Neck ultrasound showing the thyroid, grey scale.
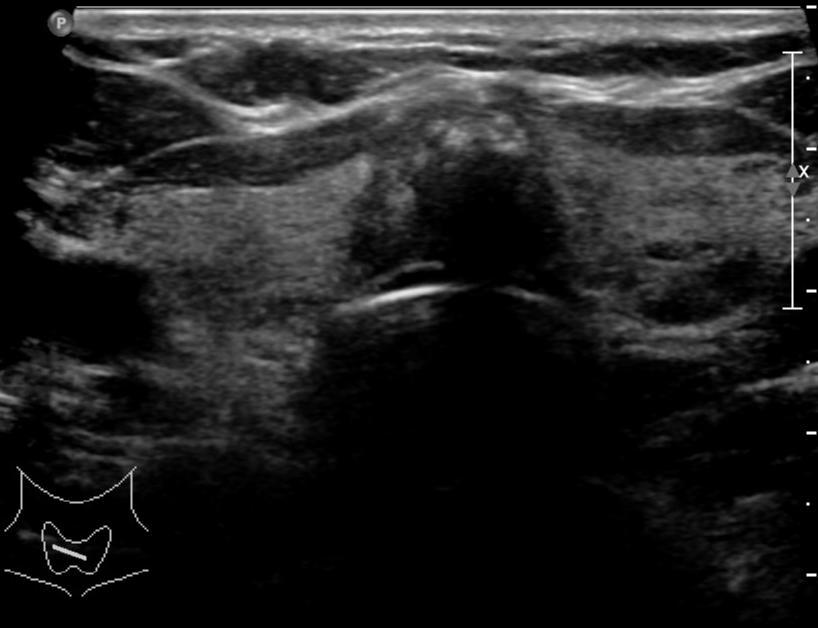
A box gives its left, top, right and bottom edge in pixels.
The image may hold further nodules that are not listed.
Location: [371, 89, 541, 206]
Pathology: malignant